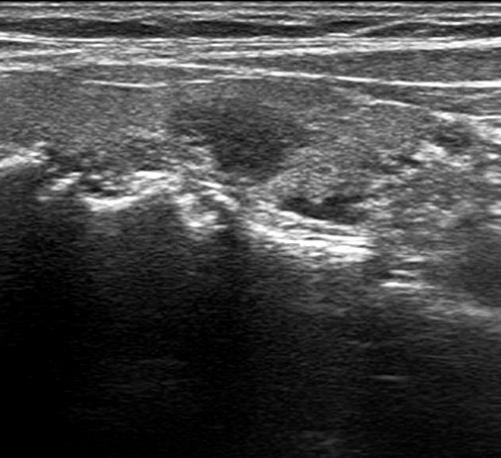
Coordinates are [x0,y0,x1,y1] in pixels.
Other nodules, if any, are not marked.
Neck ultrasound showing the thyroid, grey scale.
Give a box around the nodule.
The nodule is at [157,97,321,196].
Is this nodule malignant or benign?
Biopsy showed a malignant nodule.